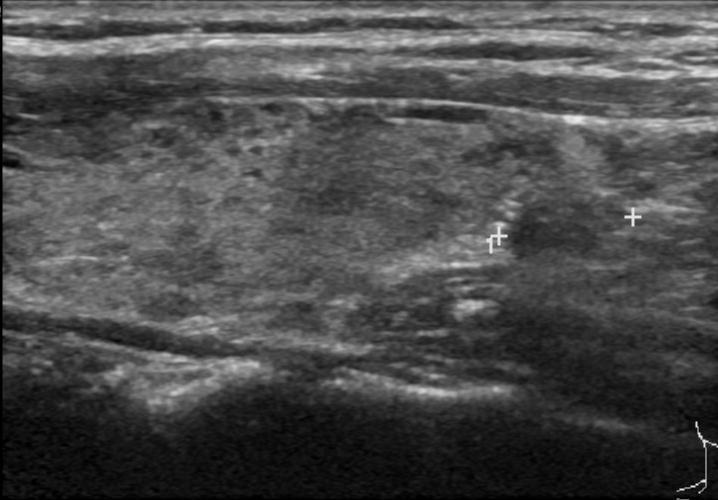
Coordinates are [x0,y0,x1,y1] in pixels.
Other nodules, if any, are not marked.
B-mode ultrasound of the thyroid.
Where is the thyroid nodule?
The nodule is at [515,186,622,274].
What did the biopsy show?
It was malignant on biopsy.